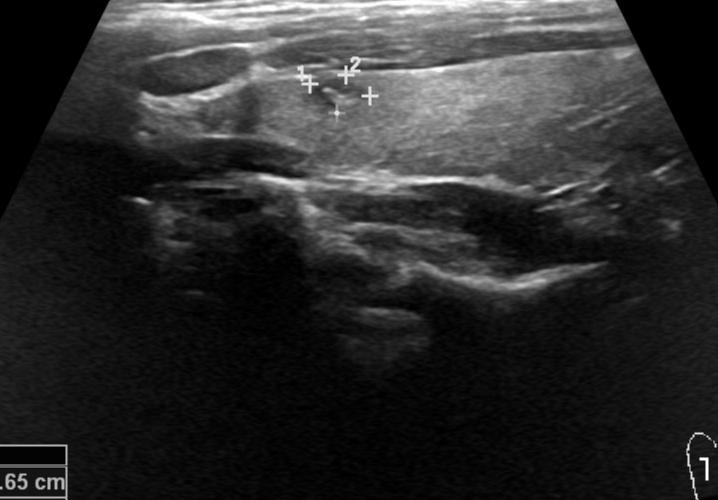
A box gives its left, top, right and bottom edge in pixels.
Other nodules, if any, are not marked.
B-mode thyroid ultrasound.
A thyroid nodule occupies [310, 74, 365, 113]. Benign on biopsy.